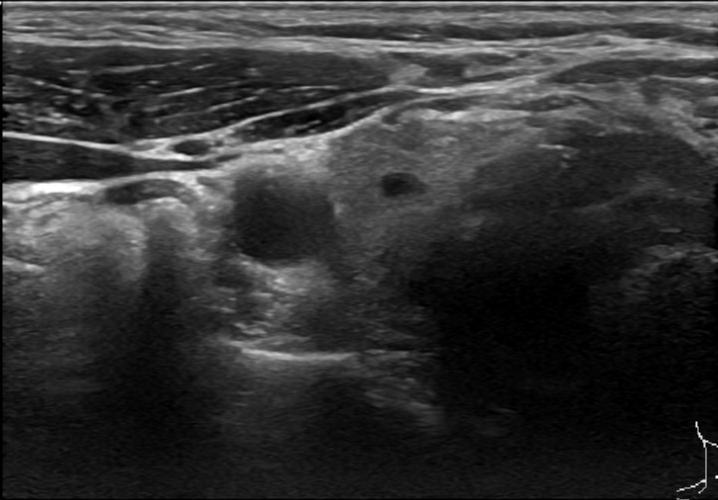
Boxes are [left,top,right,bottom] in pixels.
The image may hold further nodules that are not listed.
Grey-scale thyroid ultrasound image.
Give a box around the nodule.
[372,160,433,203]
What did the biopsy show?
It was benign on biopsy.